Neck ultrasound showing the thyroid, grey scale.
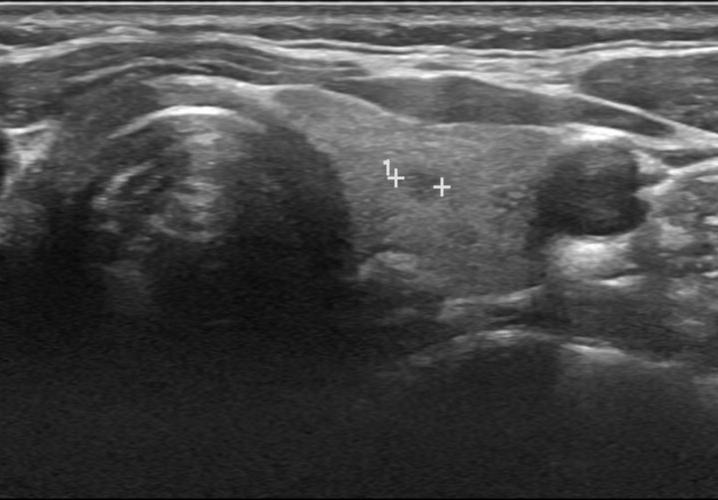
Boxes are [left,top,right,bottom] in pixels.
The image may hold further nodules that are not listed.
{"nodules": [{"box": [395,159,436,216]}], "biopsy": "benign"}